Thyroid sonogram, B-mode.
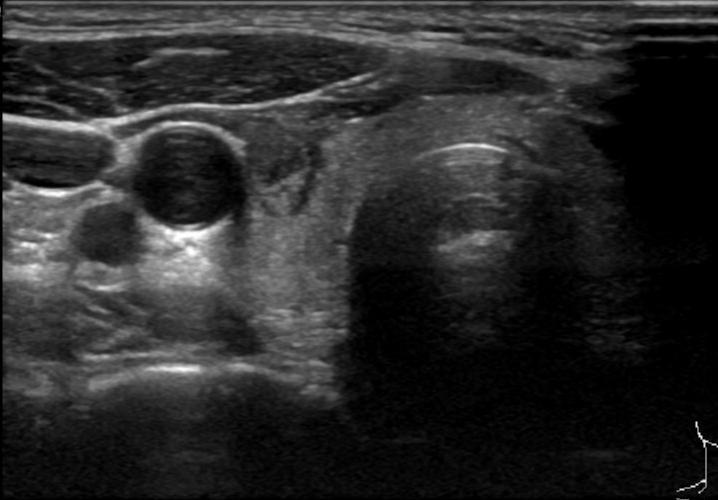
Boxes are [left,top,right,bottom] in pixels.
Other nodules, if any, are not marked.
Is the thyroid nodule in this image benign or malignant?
Malignant.
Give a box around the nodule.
[234,115,333,230]